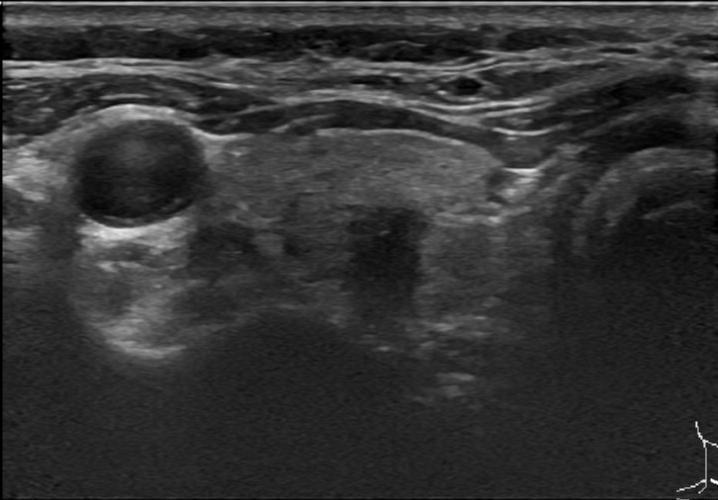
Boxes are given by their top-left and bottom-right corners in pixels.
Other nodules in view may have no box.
B-mode thyroid ultrasound.
A thyroid nodule is seen at (332,186) to (441,315). Biopsy showed it to be malignant.